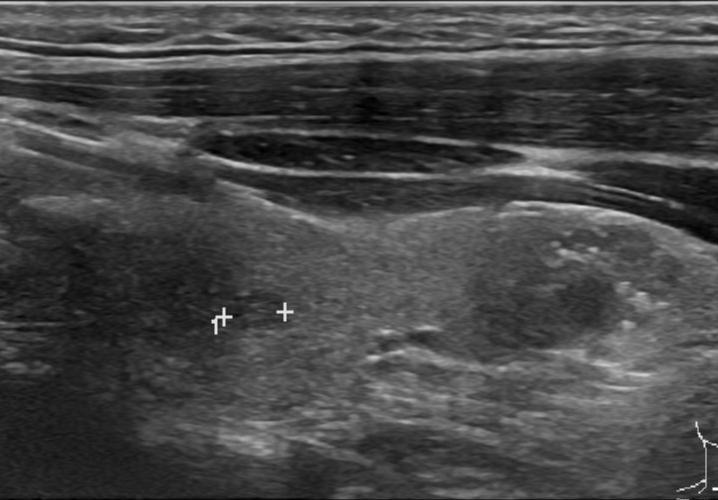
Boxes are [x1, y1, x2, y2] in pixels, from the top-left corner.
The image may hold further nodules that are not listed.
B-mode thyroid ultrasound.
{"nodules": [{"box": [225, 285, 282, 336]}], "biopsy": "benign"}